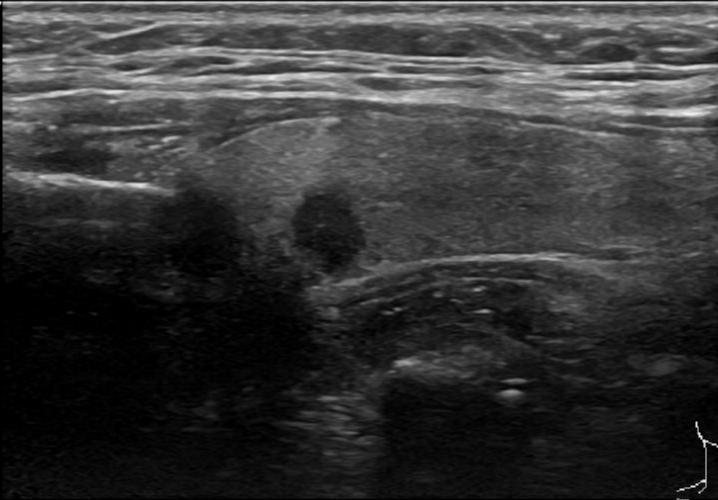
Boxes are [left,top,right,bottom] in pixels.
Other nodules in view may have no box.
Grey-scale thyroid ultrasound image.
Malignant nodule (biopsy-confirmed): [284,174,374,278].